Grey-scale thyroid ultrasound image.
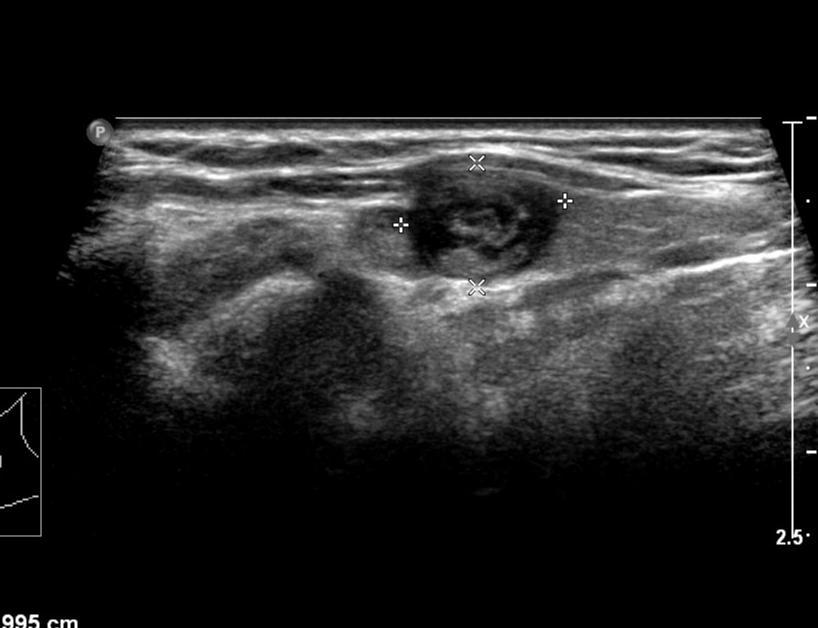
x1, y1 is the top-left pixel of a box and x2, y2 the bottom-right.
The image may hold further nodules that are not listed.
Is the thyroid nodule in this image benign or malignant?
It was malignant on biopsy.
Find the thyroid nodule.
The nodule is at (x1=398 y1=162 x2=564 y2=285).